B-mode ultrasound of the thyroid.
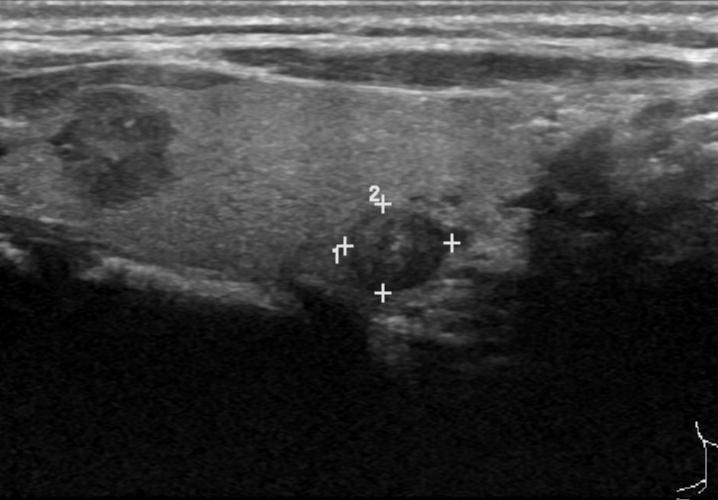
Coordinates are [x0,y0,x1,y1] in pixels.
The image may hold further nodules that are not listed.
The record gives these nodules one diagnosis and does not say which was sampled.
There are two marked nodules: [56,79,181,215]; [336,207,454,292] (left to right). The diagnosis recorded for this image is malignant.